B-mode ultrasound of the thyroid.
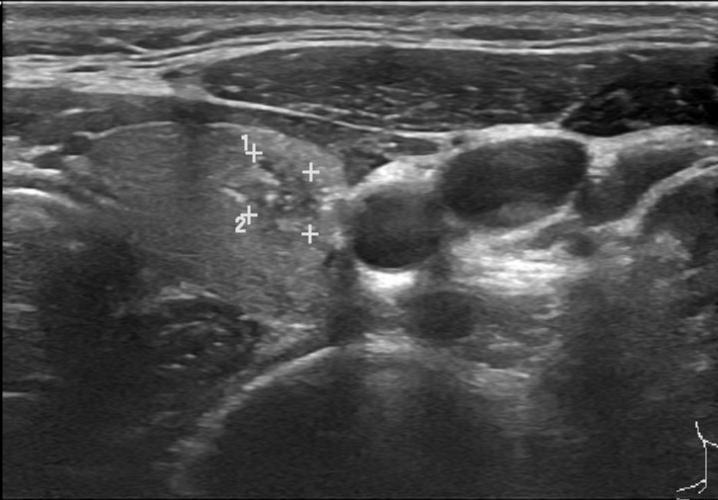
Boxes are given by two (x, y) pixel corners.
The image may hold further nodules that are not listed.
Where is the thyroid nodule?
The nodule is at (233, 149)-(313, 233).
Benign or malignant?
Malignant on biopsy.